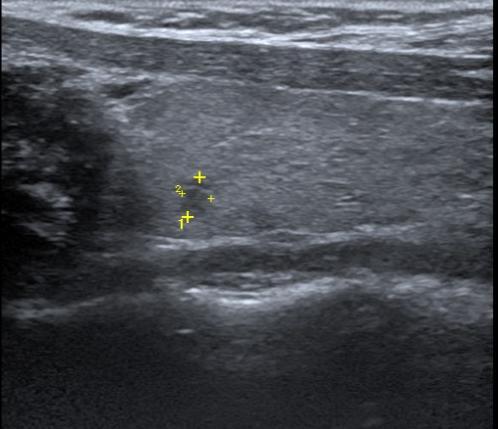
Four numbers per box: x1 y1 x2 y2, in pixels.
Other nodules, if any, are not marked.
Still image from a thyroid ultrasound examination.
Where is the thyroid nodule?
(184 182 208 214)
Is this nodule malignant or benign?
Benign.